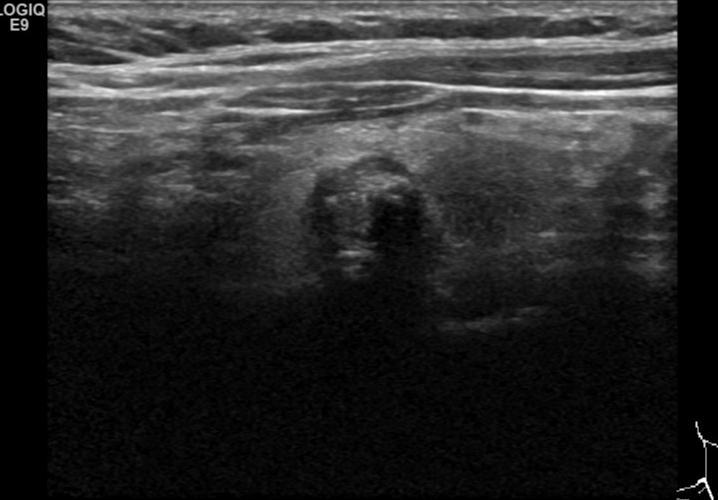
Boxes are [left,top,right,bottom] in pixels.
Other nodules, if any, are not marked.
Ultrasound of the thyroid gland, two-dimensional grey-scale view.
Findings: A nodule lies at [295,146,443,282].
Pathology: Malignant.